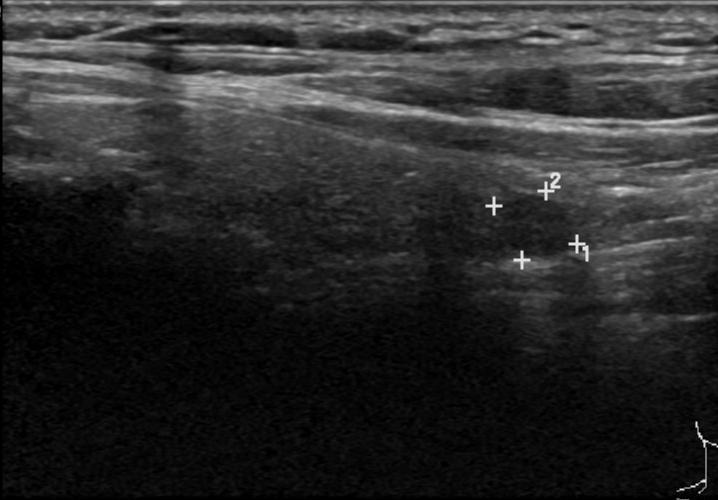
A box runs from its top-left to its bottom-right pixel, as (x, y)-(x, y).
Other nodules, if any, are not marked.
B-mode thyroid ultrasound.
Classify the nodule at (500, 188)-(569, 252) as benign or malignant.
Benign.